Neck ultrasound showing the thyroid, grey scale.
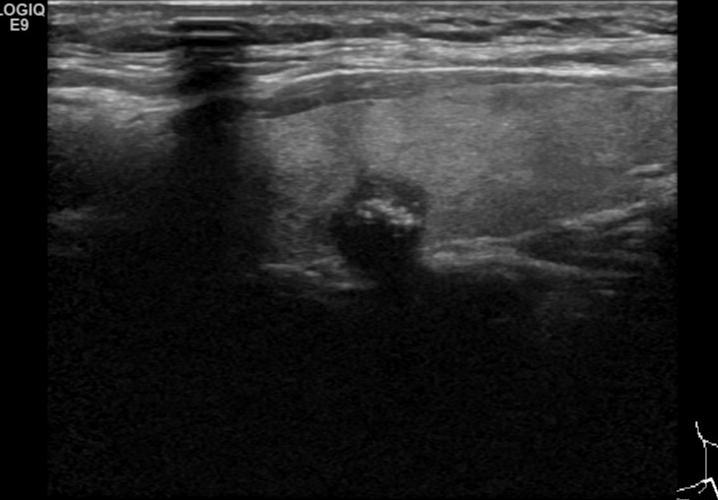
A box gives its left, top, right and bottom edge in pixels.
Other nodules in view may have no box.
Thyroid nodule at [312, 160, 444, 271]. It was malignant on biopsy.